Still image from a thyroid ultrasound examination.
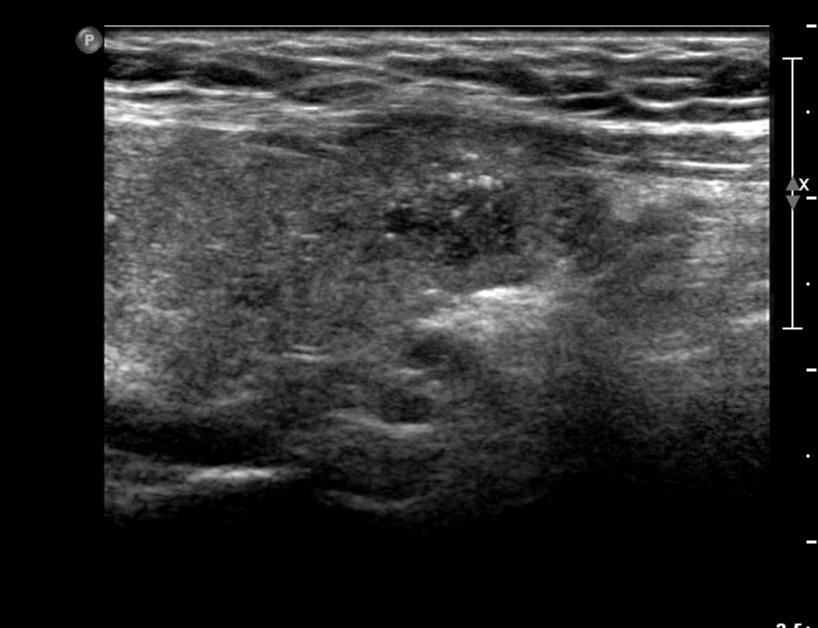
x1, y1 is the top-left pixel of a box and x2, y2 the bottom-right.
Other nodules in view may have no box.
A malignant thyroid nodule, confirmed by biopsy, at (x1=371 y1=144 x2=546 y2=284). It spans about a fifth of the image width.